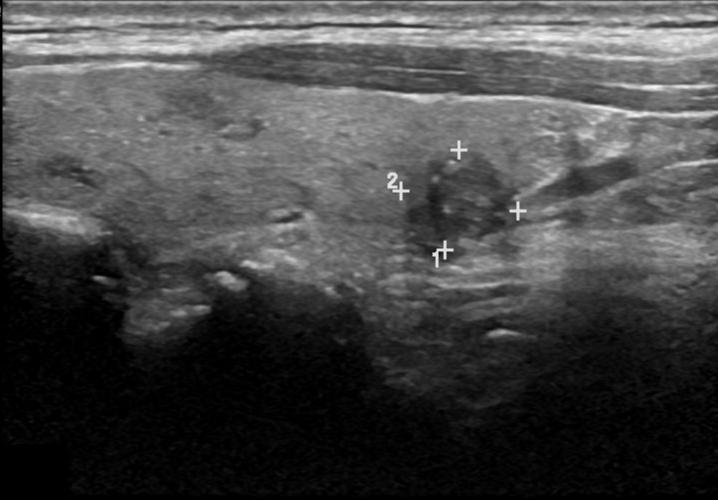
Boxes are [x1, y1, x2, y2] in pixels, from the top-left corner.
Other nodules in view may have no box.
B-mode ultrasound of the thyroid.
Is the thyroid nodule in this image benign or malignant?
Benign.
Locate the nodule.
At [406, 146, 515, 253].